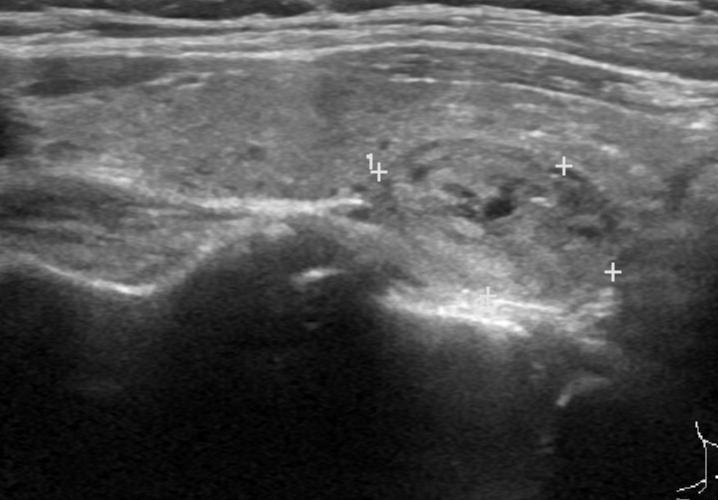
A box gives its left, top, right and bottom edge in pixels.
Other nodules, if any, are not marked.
Grey-scale thyroid ultrasound image.
Biopsy-proven benign nodule at [388, 125, 617, 296].